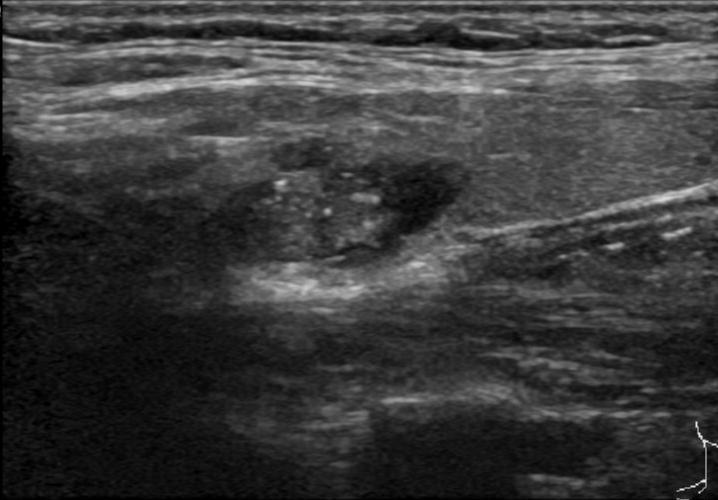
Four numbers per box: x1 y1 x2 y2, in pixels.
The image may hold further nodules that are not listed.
This is a B-mode ultrasound image of the thyroid gland.
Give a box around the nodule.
At (200 129 472 285).
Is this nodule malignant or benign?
Malignant.